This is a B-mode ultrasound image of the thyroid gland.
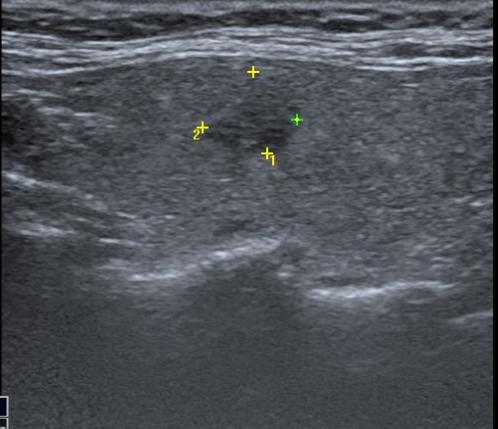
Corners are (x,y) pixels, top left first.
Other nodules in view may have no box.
A thyroid nodule is seen at (209,80) to (291,149). Benign on biopsy.